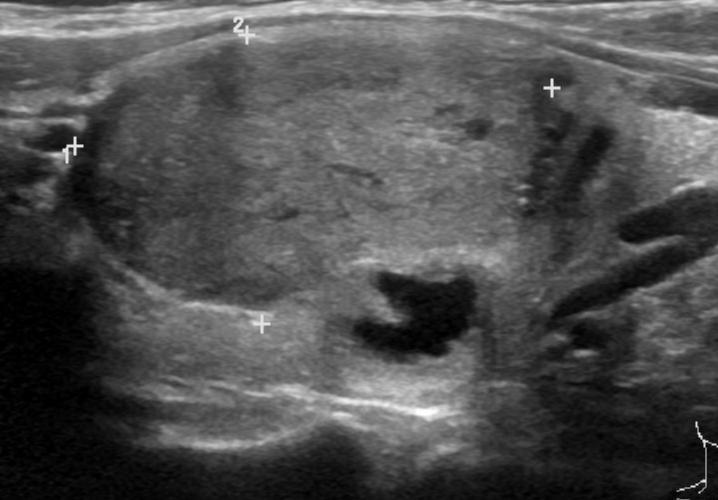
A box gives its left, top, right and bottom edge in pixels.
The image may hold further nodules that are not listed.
Grey-scale thyroid ultrasound image.
A malignant thyroid nodule, confirmed by biopsy, at [74, 25, 555, 328]. Its width is about two thirds of the image's.